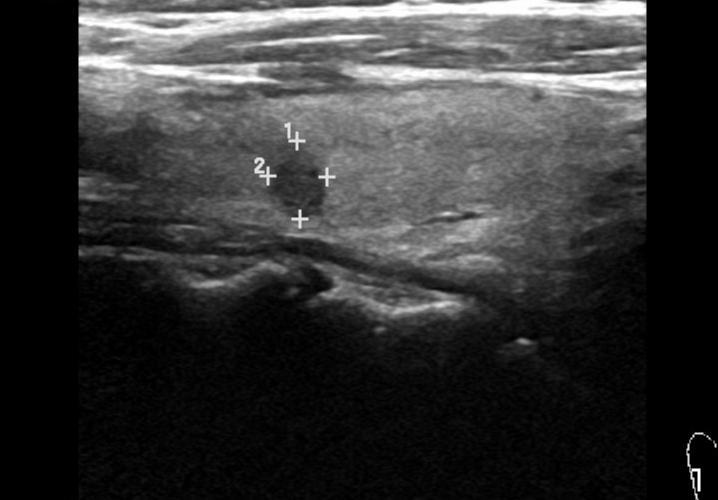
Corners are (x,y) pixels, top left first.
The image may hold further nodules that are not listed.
Thyroid sonogram, B-mode.
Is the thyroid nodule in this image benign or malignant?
Malignant on biopsy.
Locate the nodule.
At (271,143) to (324,210).